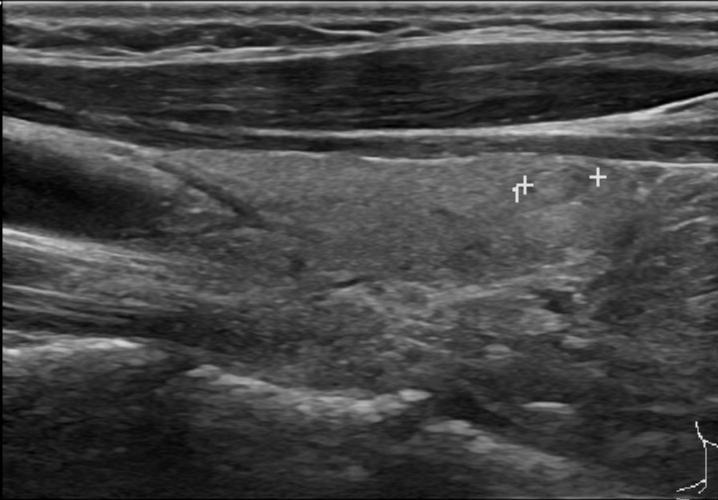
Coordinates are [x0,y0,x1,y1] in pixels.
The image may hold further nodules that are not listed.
B-mode ultrasound of the thyroid.
{"nodules": [{"box": [527,157,590,203]}], "biopsy": "benign"}